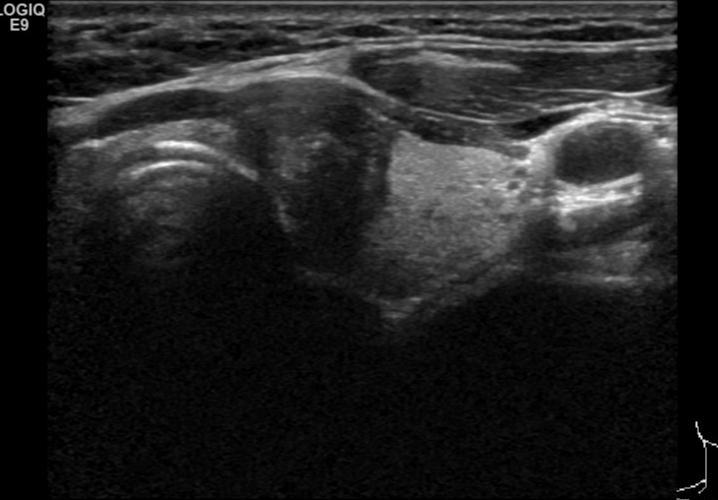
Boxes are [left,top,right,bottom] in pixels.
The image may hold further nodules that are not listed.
B-mode ultrasound of the thyroid.
A thyroid nodule is seen at [220,81,412,272]. Biopsy showed it to be malignant.